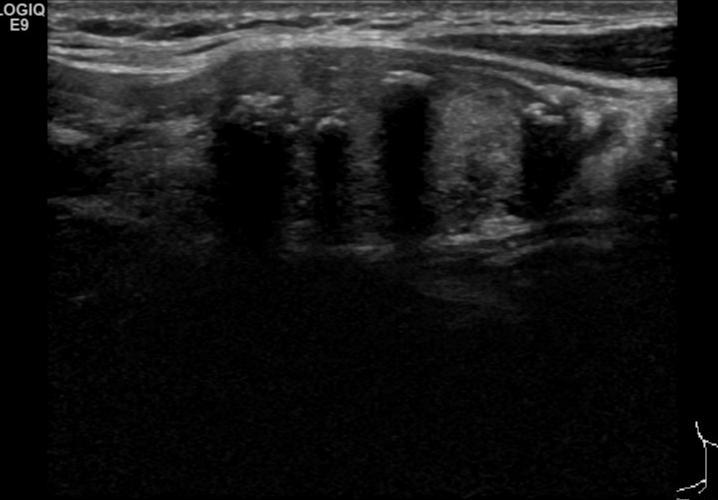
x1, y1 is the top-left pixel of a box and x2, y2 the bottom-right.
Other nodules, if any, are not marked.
Still image from a thyroid ultrasound examination.
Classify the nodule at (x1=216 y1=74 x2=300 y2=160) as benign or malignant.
Malignant.